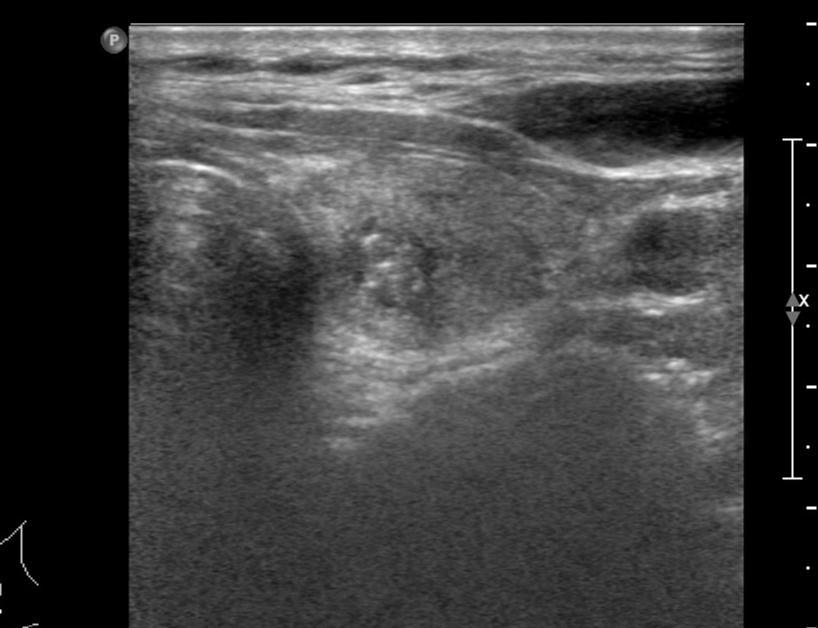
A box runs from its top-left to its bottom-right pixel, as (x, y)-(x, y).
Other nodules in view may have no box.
Ultrasound of the thyroid gland, two-dimensional grey-scale view.
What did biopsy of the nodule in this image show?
Malignant.
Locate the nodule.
The nodule is at (346, 214)-(440, 306).